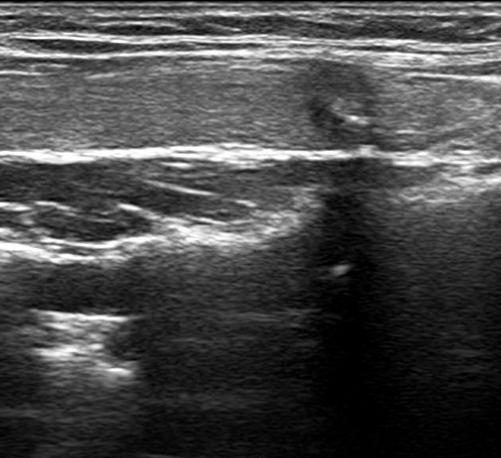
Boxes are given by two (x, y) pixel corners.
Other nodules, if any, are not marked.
Grey-scale thyroid ultrasound image.
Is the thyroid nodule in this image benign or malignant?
Malignant on biopsy.
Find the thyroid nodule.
At (298, 56)-(383, 145).